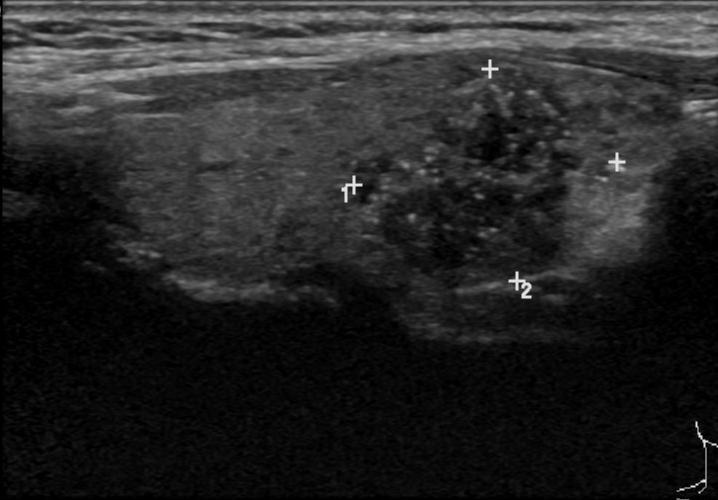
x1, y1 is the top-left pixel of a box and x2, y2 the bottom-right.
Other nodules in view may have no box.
Thyroid sonogram, B-mode.
Biopsy result: malignant
Nodule: (x1=353 y1=78 x2=603 y2=275)